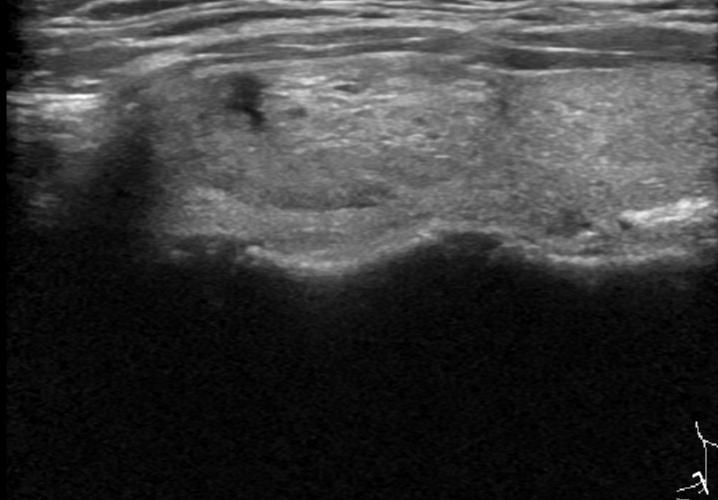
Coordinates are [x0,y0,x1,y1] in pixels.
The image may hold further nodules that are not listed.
Still image from a thyroid ultrasound examination.
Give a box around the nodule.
At [121,46,517,219].
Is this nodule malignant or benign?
Benign.